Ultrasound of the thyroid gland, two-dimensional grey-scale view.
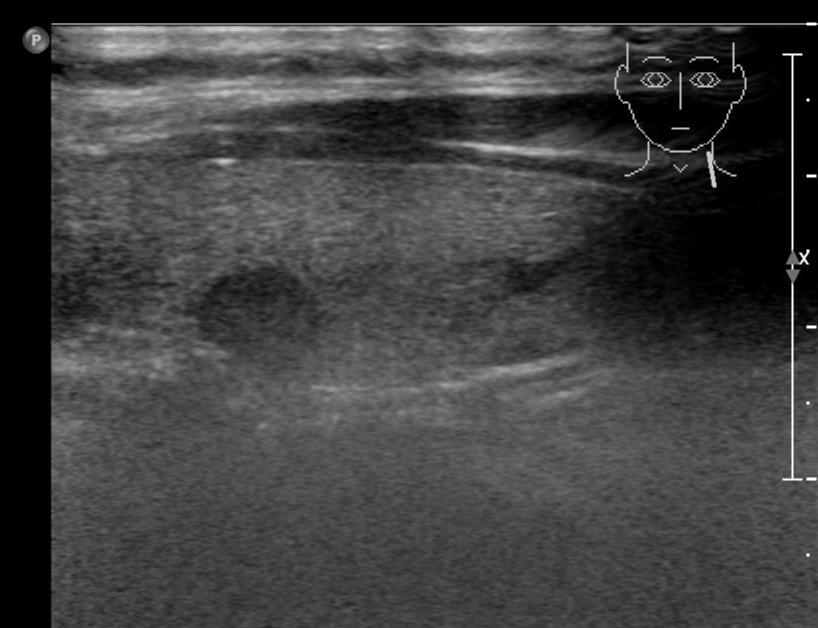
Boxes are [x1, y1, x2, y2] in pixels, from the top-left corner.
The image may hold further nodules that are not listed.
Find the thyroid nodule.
At [193, 258, 337, 386].
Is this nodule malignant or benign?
Malignant.